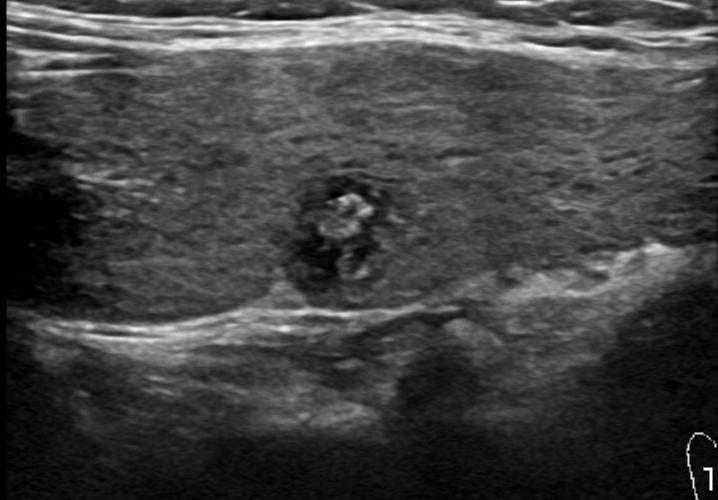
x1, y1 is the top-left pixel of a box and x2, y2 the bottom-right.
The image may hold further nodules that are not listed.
Grey-scale thyroid ultrasound image.
A nodule lies at (x1=280 y1=156 x2=396 y2=288). Biopsy result: malignant.